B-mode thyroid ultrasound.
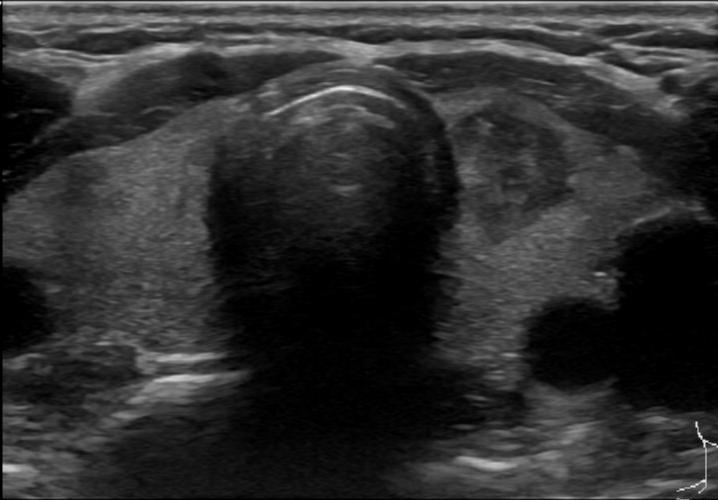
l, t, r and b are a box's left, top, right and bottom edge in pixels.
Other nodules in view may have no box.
Malignant nodule (biopsy-confirmed): (l=441, t=85, r=585, b=253).